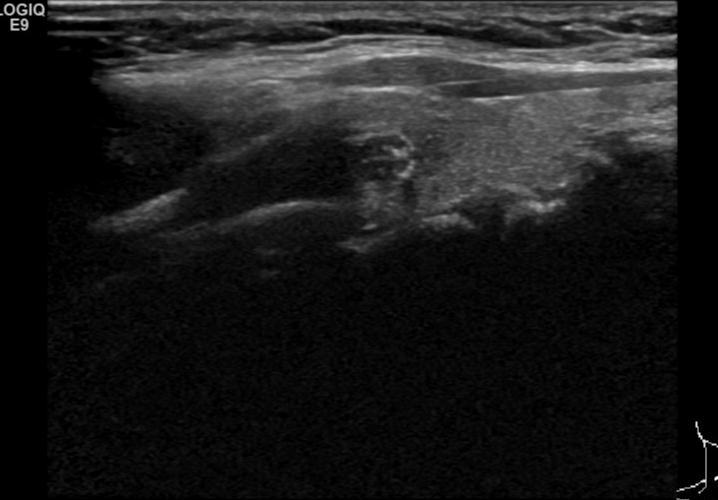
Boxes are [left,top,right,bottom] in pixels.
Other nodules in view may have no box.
Grey-scale thyroid ultrasound image.
{"nodules": [{"box": [355,110,428,190]}], "biopsy": "malignant"}